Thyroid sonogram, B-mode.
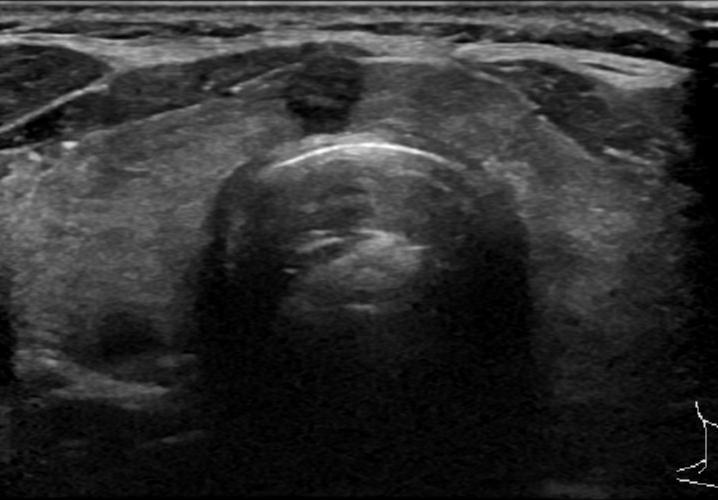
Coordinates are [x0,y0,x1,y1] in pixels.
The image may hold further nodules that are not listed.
Finding: There is a thyroid nodule at [276,49,372,143]. Its width is about an eighth of the image's.
Outcome: Malignant nodule.